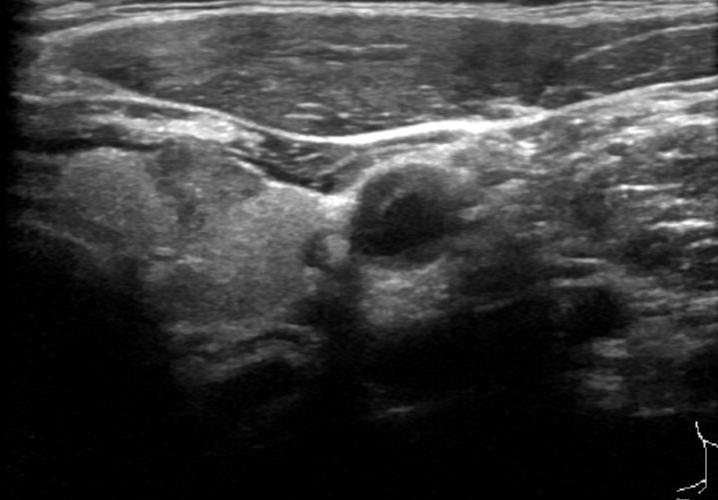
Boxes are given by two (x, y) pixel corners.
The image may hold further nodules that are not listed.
Neck ultrasound showing the thyroid, grey scale.
Pathology: malignant
Location: (130, 126)-(283, 238)